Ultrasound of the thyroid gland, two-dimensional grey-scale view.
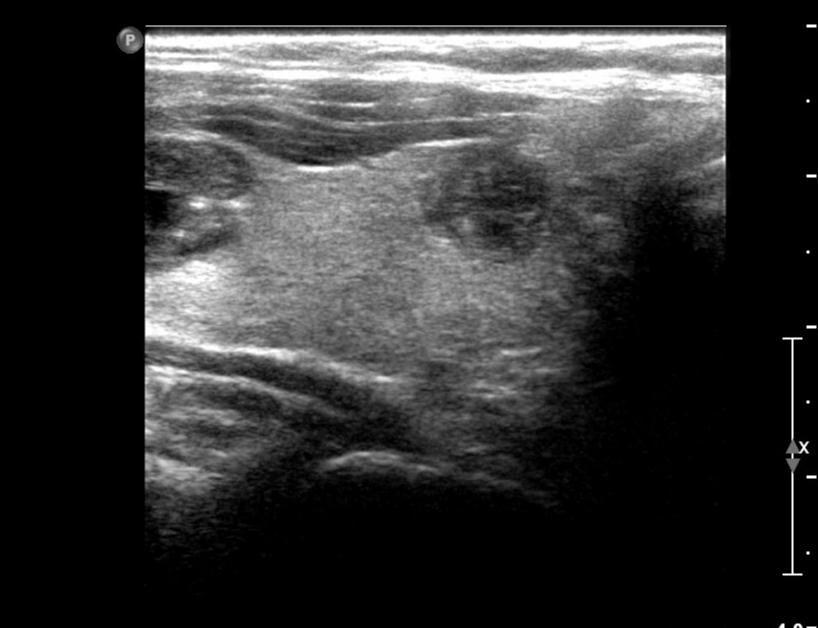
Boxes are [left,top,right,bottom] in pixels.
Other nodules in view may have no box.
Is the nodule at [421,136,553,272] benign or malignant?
Malignant.